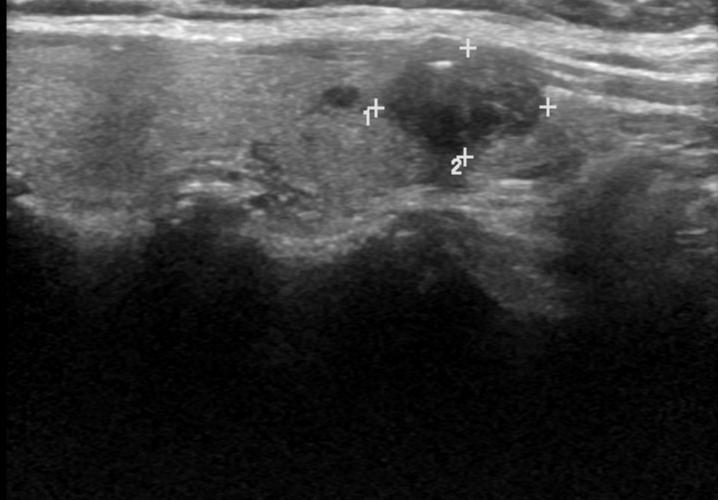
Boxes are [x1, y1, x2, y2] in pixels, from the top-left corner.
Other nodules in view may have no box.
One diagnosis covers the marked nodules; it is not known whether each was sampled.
B-mode ultrasound of the thyroid.
There are two marked nodules: [322, 80, 364, 111]; [382, 47, 546, 158] (left to right). Recorded diagnosis for the nodules together: benign.